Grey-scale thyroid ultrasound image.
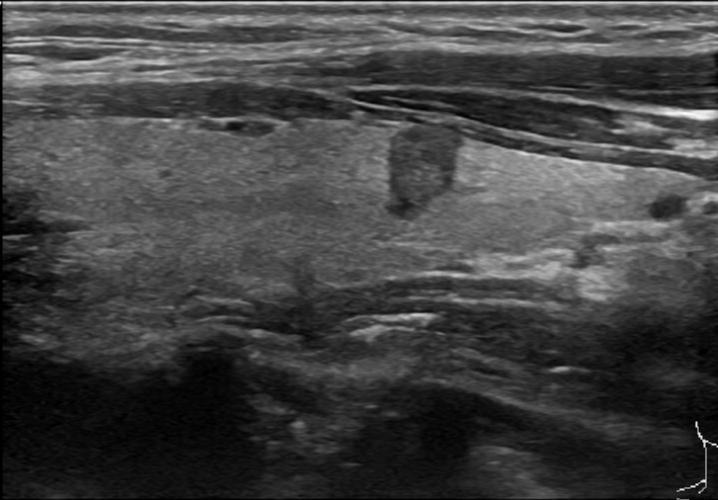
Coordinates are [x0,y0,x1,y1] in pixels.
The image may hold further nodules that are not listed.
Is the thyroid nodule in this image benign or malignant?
It was malignant on biopsy.
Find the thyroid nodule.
The nodule is at [376,111,468,228].